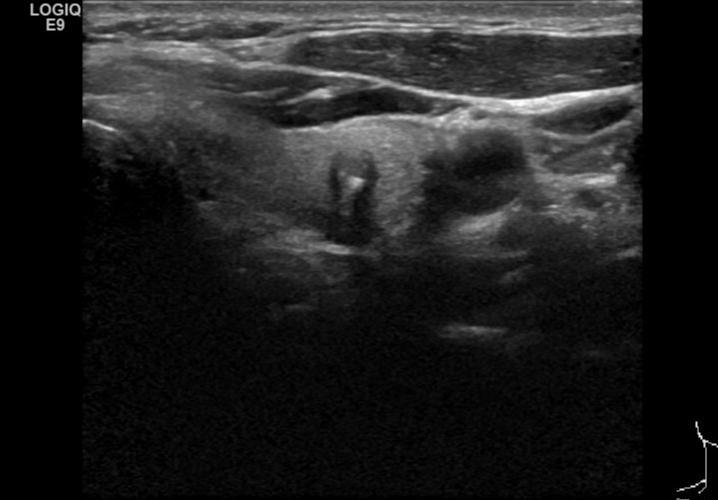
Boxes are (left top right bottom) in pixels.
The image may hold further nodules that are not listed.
This is a B-mode ultrasound image of the thyroid gland.
FINDINGS
A thyroid nodule is seen at (318 144 381 210).
BIOPSY
Malignant nodule.